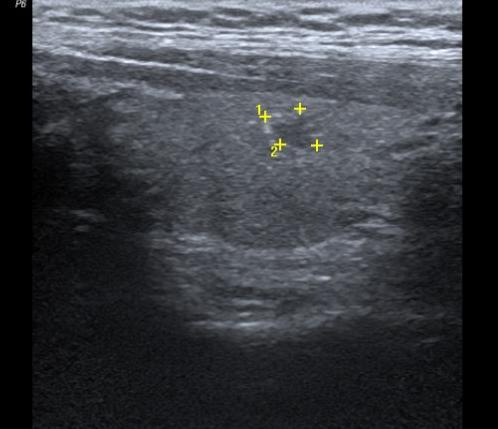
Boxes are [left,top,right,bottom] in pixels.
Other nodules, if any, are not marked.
B-mode thyroid ultrasound.
Findings: There is a thyroid nodule at [268,116,314,145]. Its width is about a tenth of the image's.
Pathology: Benign nodule.